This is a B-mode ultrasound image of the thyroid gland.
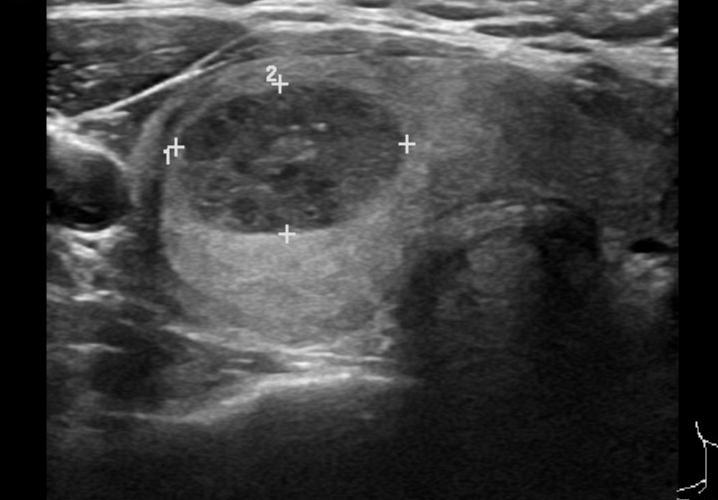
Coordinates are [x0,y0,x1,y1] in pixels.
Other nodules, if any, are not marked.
Finding: A thyroid nodule occupies [174,92,406,242].
Outcome: Benign nodule.